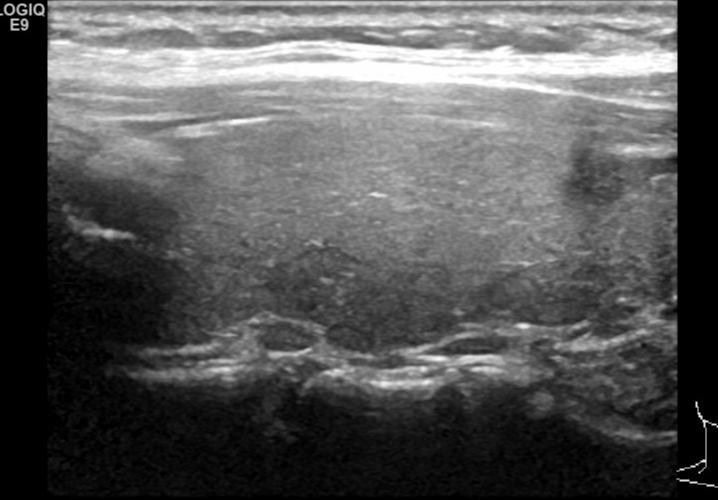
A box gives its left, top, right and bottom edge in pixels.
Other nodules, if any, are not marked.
Neck ultrasound showing the thyroid, grey scale.
nodule box: [258, 227, 630, 360]
biopsy: malignant